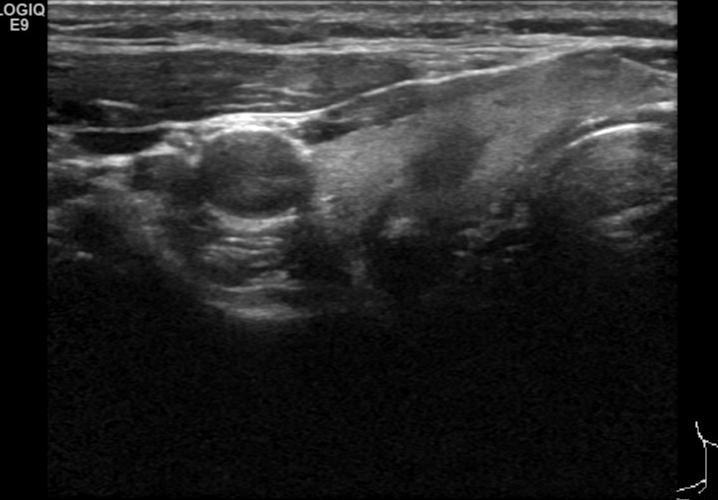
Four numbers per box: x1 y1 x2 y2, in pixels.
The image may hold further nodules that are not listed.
This is a B-mode ultrasound image of the thyroid gland.
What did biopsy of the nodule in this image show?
It was malignant on biopsy.
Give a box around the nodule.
The nodule is at (387 113 502 211).